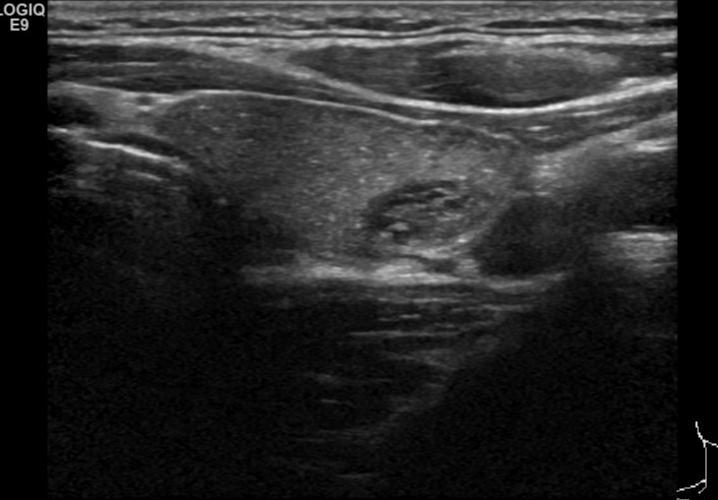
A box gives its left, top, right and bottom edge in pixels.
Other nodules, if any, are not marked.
B-mode ultrasound of the thyroid.
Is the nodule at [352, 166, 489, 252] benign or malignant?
Benign.